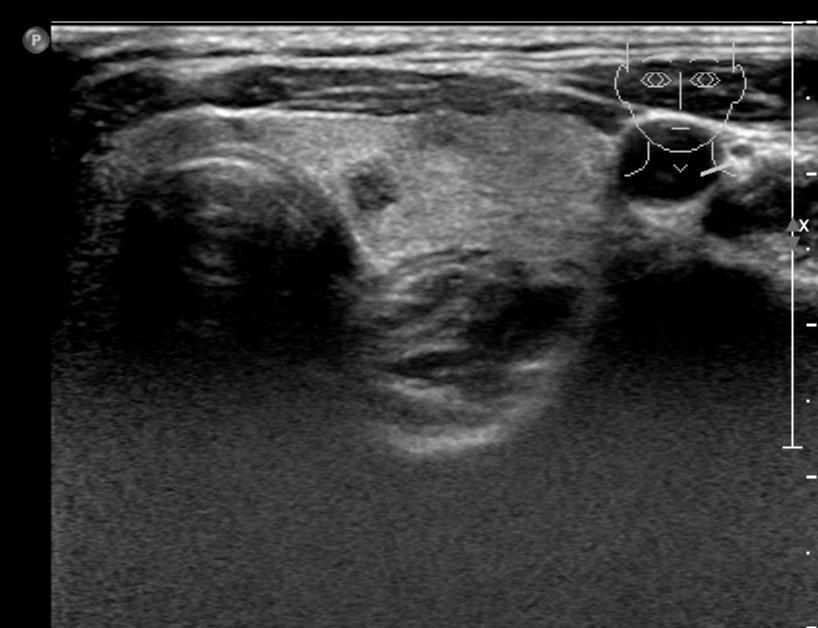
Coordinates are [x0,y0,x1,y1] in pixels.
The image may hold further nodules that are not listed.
Still image from a thyroid ultrasound examination.
{"nodules": [{"box": [338,146,408,214]}], "biopsy": "malignant"}